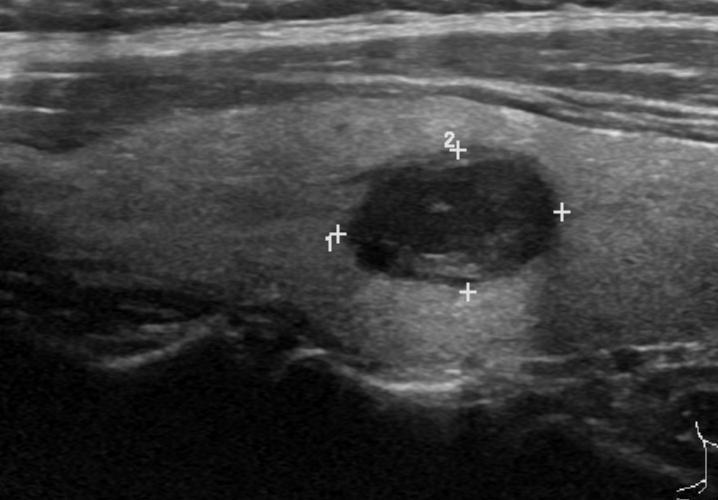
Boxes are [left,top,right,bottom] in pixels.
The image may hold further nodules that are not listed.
Thyroid sonogram, B-mode.
Biopsy result: malignant
Nodule: [347,143,565,285]